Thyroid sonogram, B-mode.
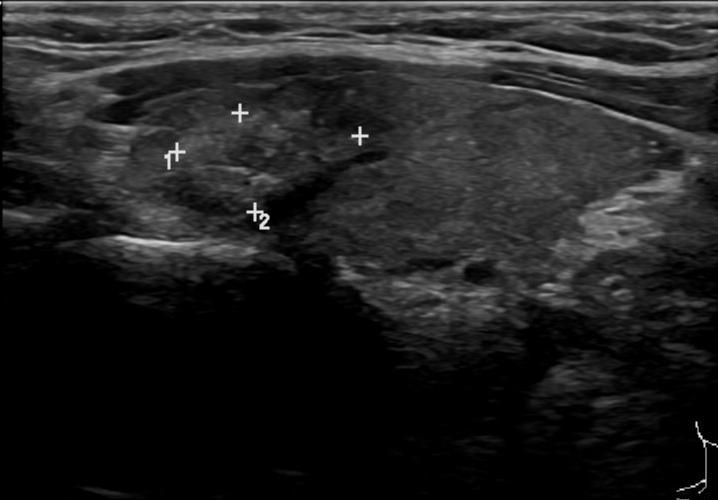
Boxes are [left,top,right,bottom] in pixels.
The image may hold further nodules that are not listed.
Malignant nodule (biopsy-confirmed): [171,110,357,204]. It spans about a quarter of the image width.